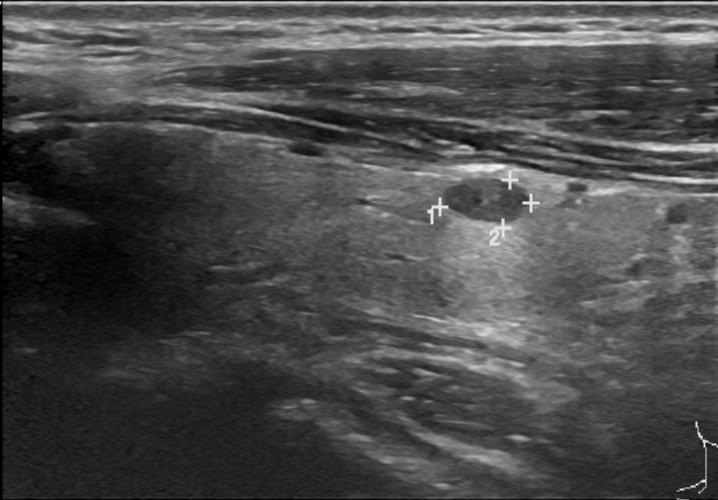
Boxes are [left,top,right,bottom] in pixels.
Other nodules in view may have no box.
Ultrasound of the thyroid gland, two-dimensional grey-scale view.
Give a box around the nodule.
At [440,172,529,226].
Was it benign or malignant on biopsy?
It was benign on biopsy.